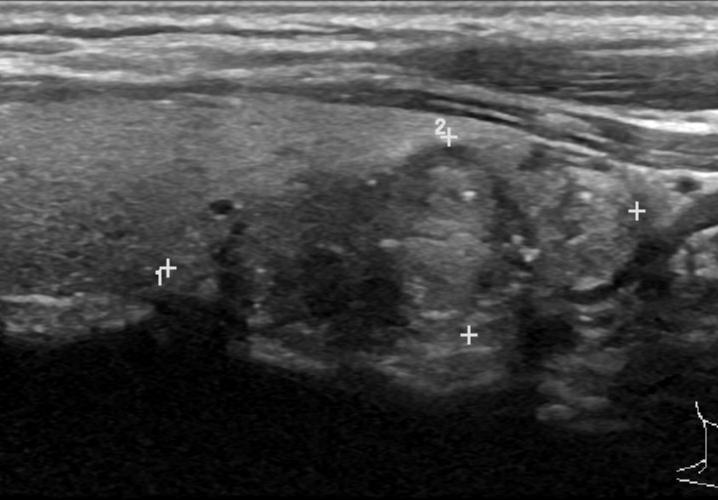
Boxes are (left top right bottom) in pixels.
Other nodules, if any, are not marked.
Still image from a thyroid ultrasound examination.
At (183 139 622 345) there is a thyroid nodule that proved malignant on biopsy. It spans about three fifths of the image width.